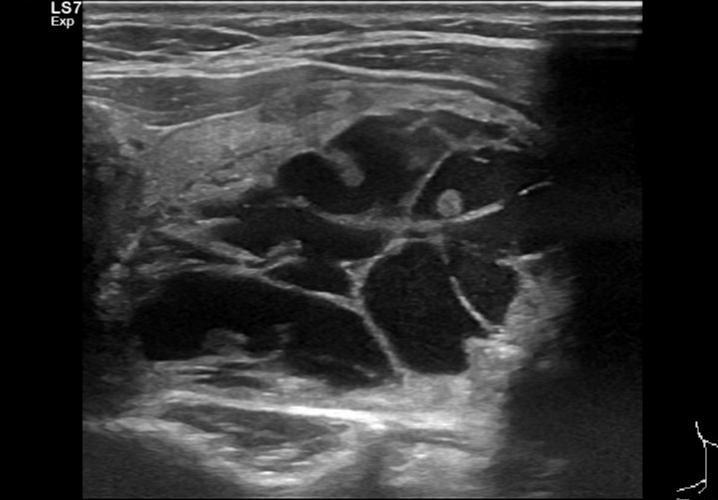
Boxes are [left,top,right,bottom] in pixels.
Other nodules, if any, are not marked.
B-mode thyroid ultrasound.
Benign nodule (biopsy-confirmed): [148,110,551,408]. Its width is about three fifths of the image's.